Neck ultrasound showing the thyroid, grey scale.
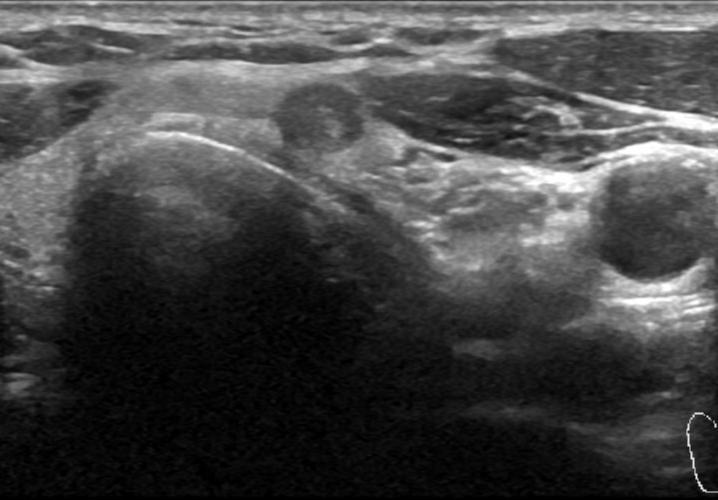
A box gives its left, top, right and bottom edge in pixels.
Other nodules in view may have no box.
Location: [269, 79, 372, 162]
Pathology: malignant